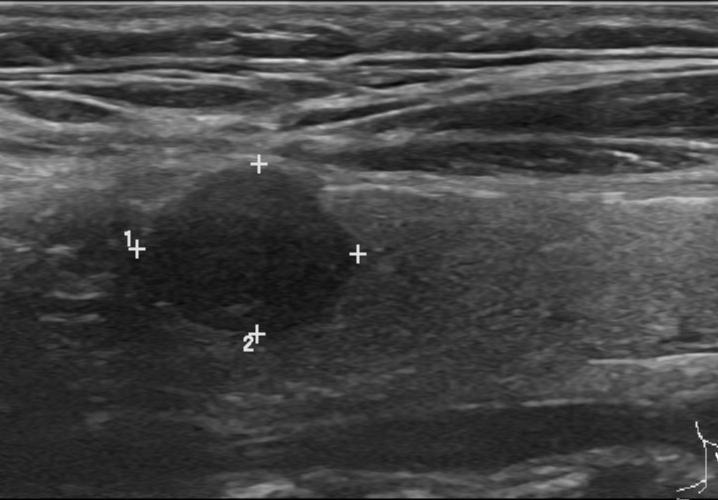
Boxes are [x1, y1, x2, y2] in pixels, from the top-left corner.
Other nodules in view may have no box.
Thyroid sonogram, B-mode.
Findings: A thyroid nodule is seen at [135, 154, 352, 331]. Its width is about a third of the image's.
Pathology: Malignant.